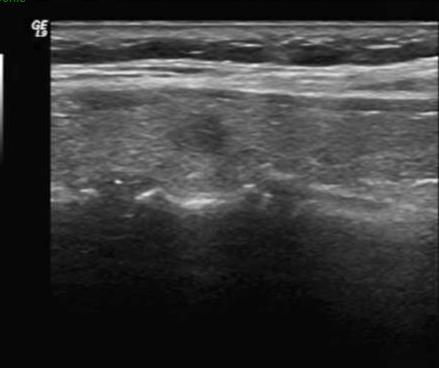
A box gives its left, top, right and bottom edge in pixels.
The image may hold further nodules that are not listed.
Thyroid sonogram, B-mode.
There is a thyroid nodule at [164, 108, 229, 150]. Biopsy showed it to be malignant.